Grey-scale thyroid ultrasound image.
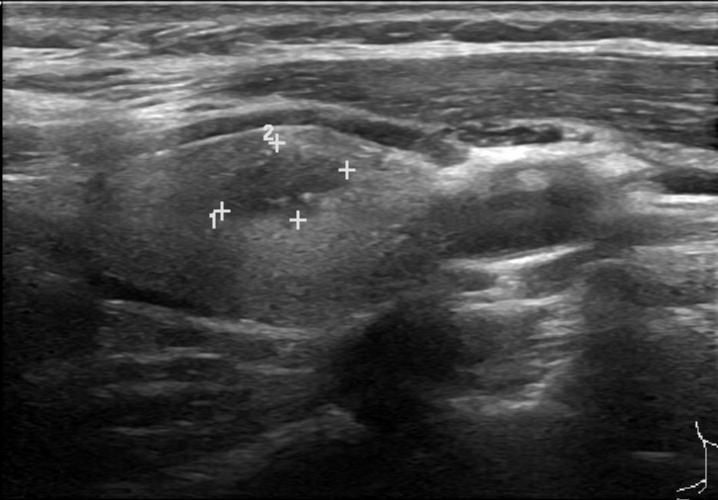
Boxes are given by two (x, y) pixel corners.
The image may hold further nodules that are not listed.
The nodule is at (218, 142)-(349, 221). It was malignant on biopsy.